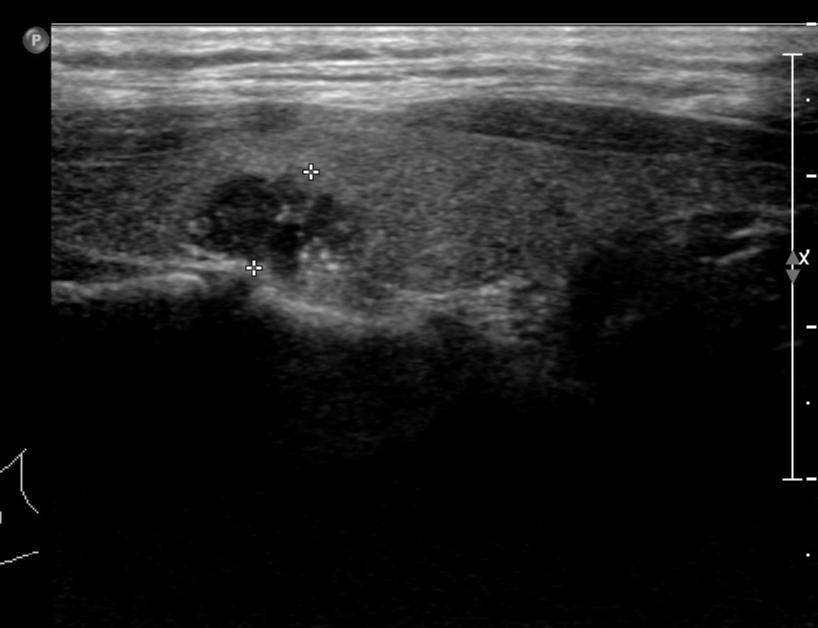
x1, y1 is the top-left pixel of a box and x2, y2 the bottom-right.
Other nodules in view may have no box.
Ultrasound of the thyroid gland, two-dimensional grey-scale view.
biopsy: malignant
nodule box: (x1=179 y1=166 x2=352 y2=268)